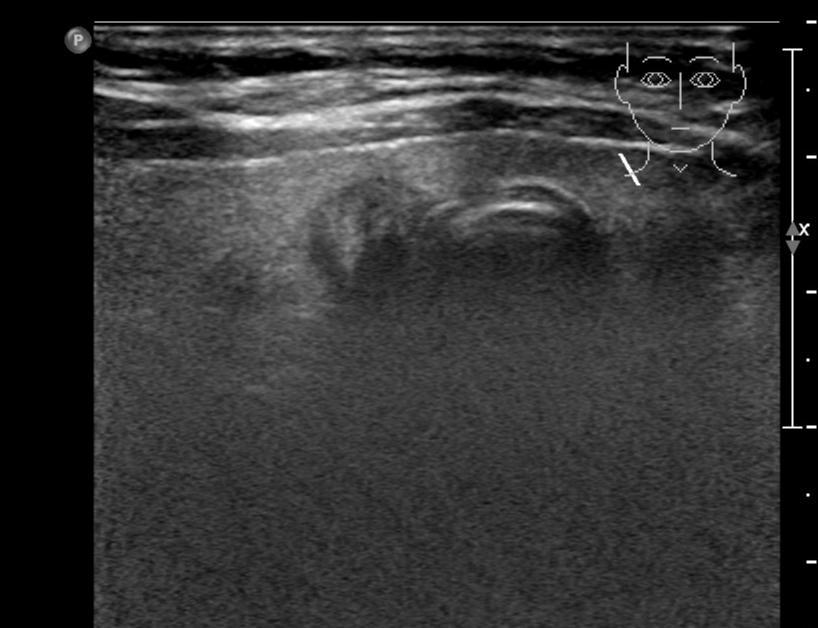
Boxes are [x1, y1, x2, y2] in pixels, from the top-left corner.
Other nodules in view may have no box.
Neck ultrasound showing the thyroid, grey scale.
Finding: A nodule lies at [299, 170, 421, 285].
Outcome: Malignant nodule.